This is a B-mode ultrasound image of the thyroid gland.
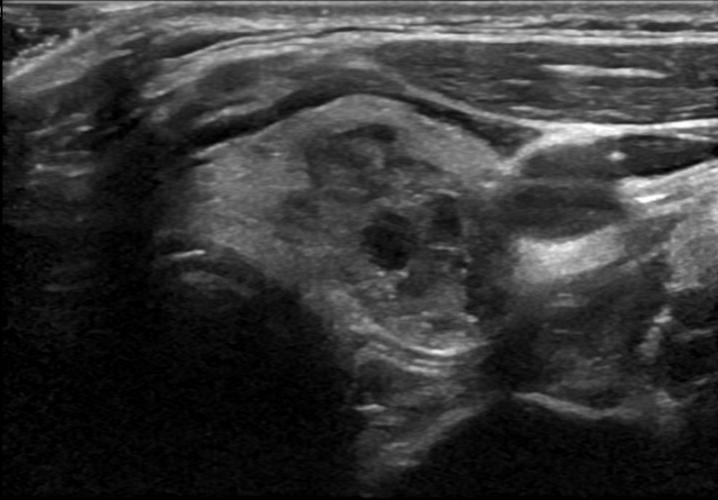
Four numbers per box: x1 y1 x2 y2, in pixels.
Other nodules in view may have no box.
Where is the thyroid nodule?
The nodule is at (300 118 497 367).
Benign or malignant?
It was benign on biopsy.